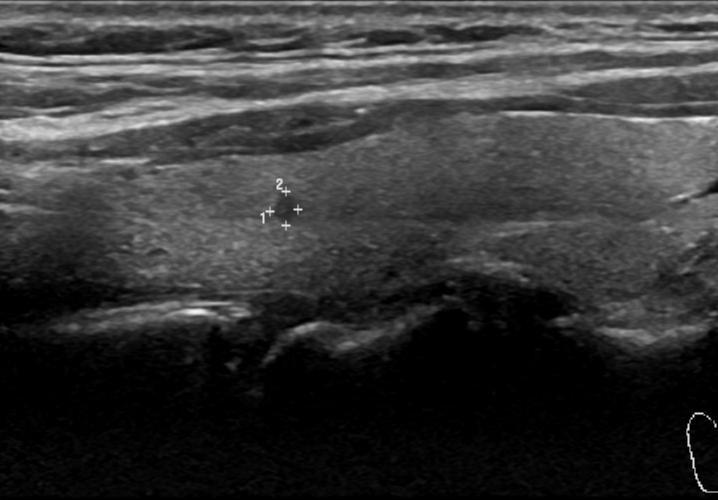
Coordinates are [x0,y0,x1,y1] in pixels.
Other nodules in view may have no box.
Grey-scale thyroid ultrasound image.
A nodule lies at [269,190,297,220]. It was malignant on biopsy.